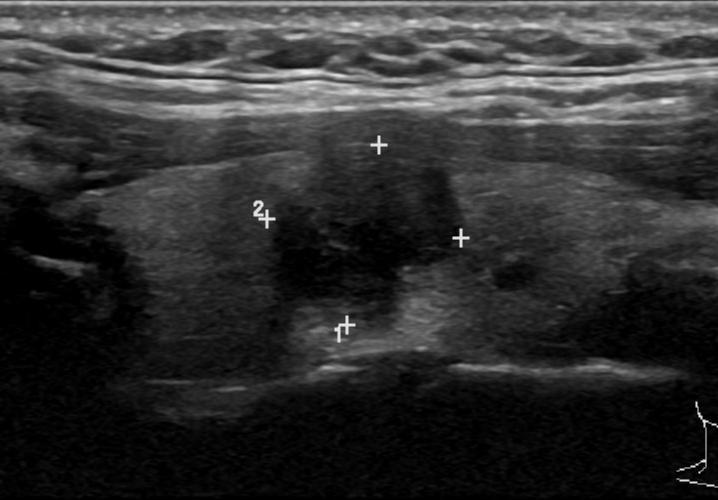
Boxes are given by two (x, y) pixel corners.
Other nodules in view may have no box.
Thyroid sonogram, B-mode.
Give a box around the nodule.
At (262, 151)-(458, 328).
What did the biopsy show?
Malignant.